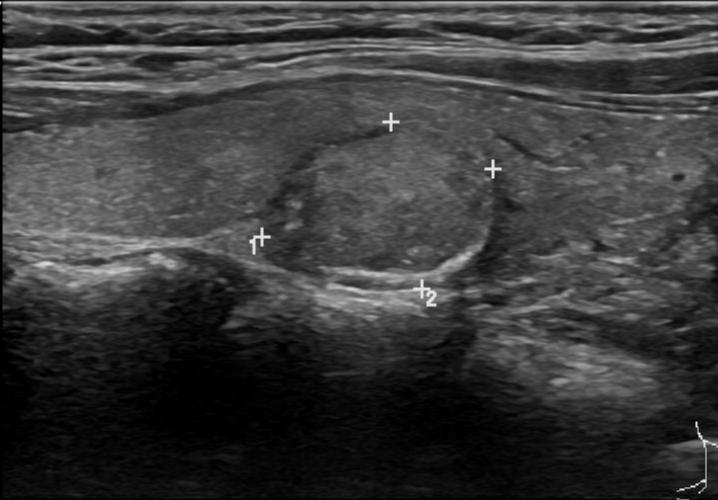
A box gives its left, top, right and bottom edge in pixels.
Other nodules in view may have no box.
Thyroid sonogram, B-mode.
A thyroid nodule occupies [259, 125, 498, 286]. Biopsy showed it to be benign.